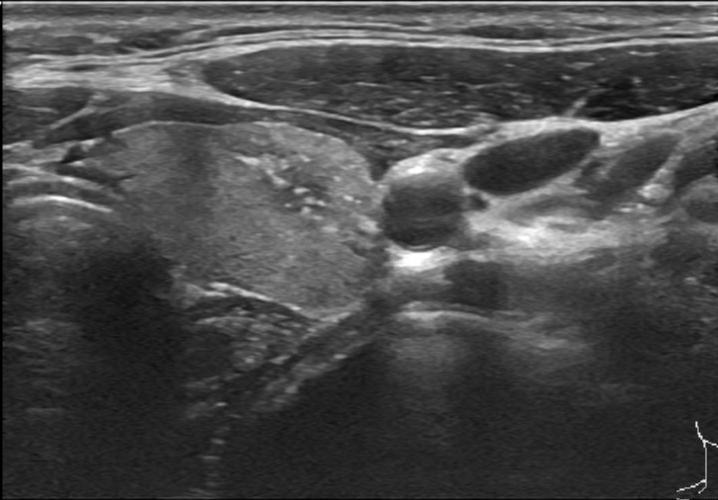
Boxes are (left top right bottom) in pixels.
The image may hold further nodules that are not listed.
Thyroid sonogram, B-mode.
Pathology: malignant
Location: (244 129 346 240)